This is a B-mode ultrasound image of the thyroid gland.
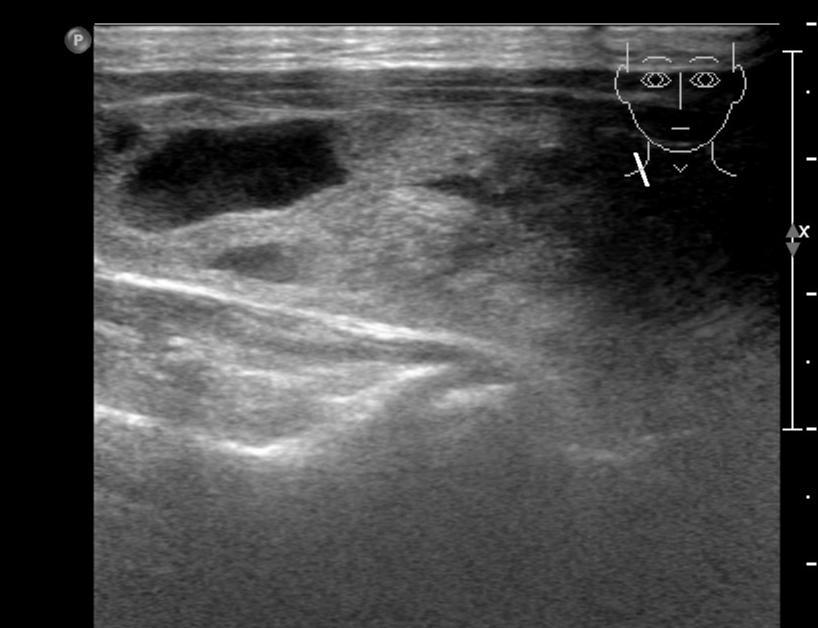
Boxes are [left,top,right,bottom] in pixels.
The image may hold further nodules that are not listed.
{"nodules": [{"box": [100,102,617,296]}], "biopsy": "benign"}